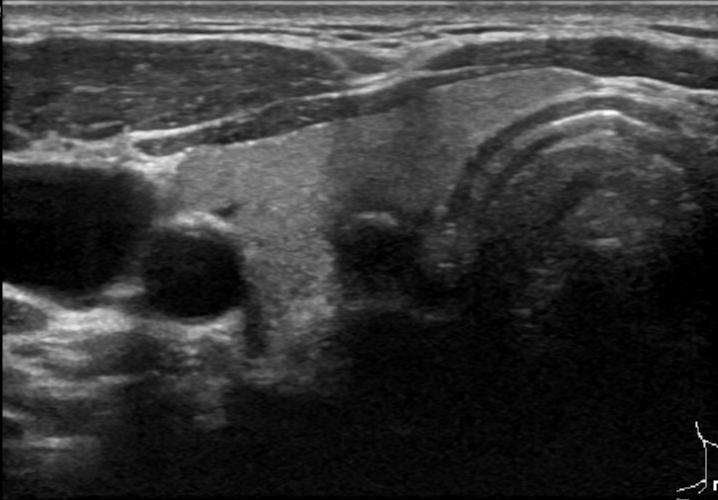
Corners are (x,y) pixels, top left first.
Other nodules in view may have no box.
Ultrasound of the thyroid gland, two-dimensional grey-scale view.
There is a thyroid nodule at (321,190) to (416,292). Its width is about an eighth of the image's. Malignant on biopsy.